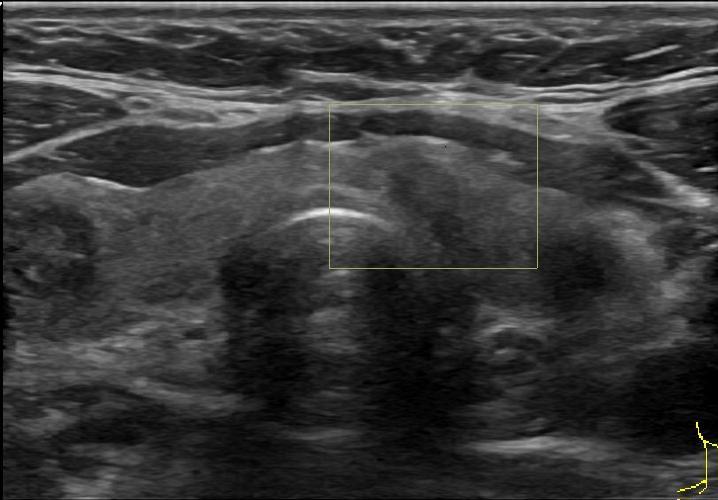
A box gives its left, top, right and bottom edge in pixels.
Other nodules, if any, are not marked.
B-mode thyroid ultrasound.
Ultrasound: A thyroid nodule is seen at [377, 145, 460, 228].
Biopsy: Malignant.